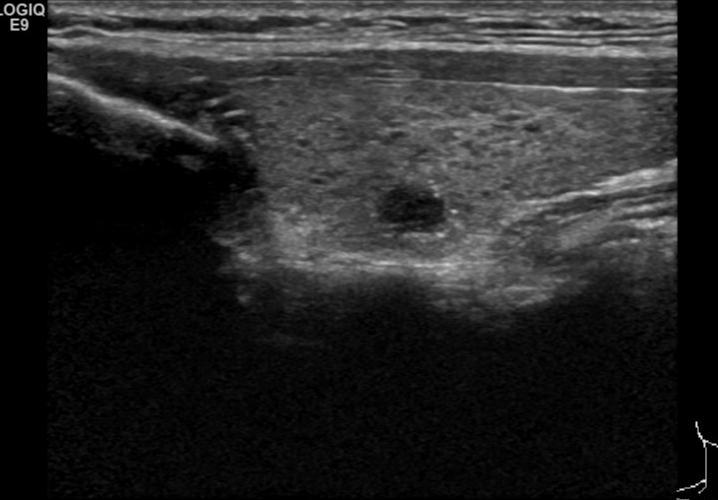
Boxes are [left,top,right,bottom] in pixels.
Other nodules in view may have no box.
B-mode ultrasound of the thyroid.
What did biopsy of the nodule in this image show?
Malignant on biopsy.
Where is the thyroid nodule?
The nodule is at [362,168,468,246].